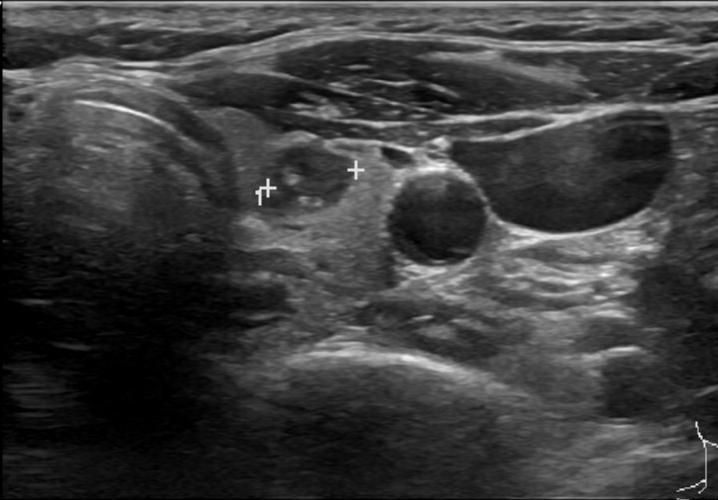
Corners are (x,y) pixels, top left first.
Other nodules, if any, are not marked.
B-mode thyroid ultrasound.
FINDINGS
Thyroid nodule at (259,135) to (348,222).
BIOPSY
Malignant.